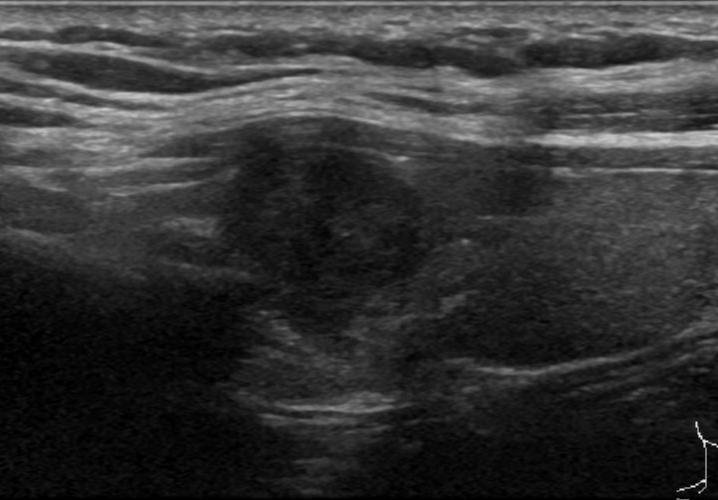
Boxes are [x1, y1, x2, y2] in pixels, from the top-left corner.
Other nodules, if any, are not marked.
Ultrasound of the thyroid gland, two-dimensional grey-scale view.
Findings: A nodule lies at [209, 143, 433, 351]. Its width is about a third of the image's.
Pathology: Malignant.